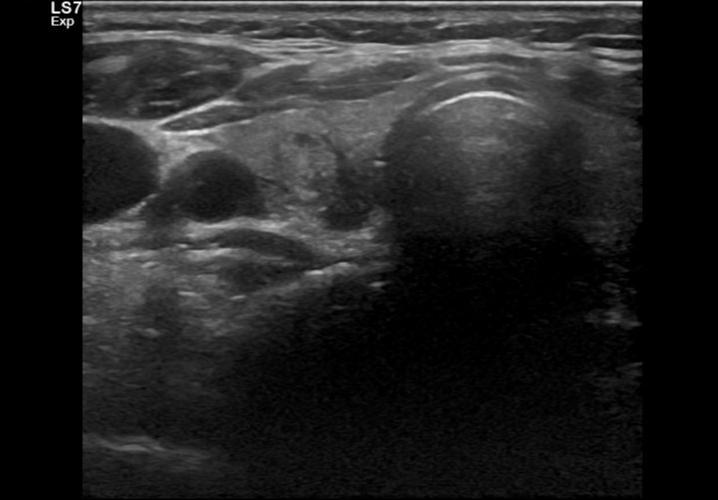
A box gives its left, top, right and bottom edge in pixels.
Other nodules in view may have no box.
Ultrasound of the thyroid gland, two-dimensional grey-scale view.
Location: [267, 118, 382, 242]
Pathology: malignant